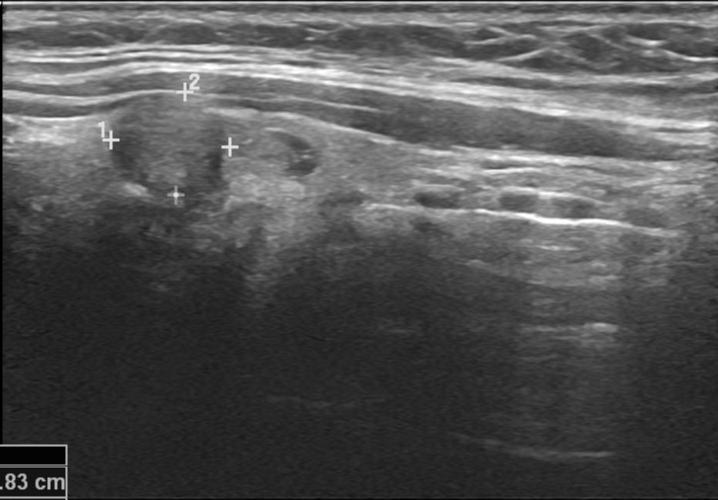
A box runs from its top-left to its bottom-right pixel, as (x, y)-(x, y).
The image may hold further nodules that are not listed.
Thyroid sonogram, B-mode.
A thyroid nodule is seen at (104, 91)-(233, 204). Biopsy confirmed a malignant nodule.